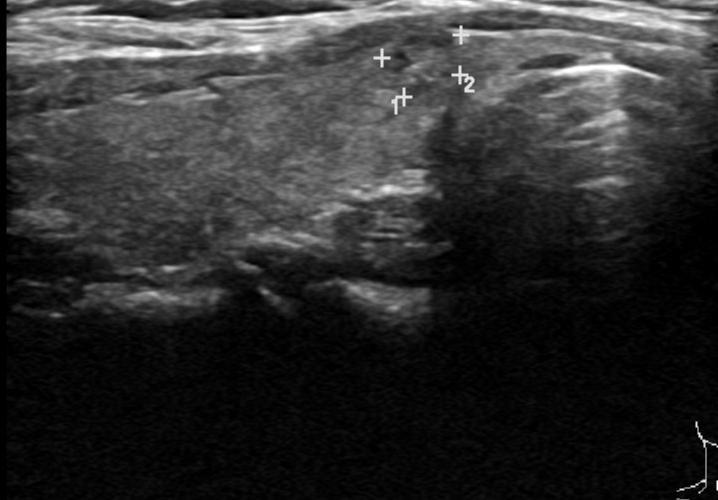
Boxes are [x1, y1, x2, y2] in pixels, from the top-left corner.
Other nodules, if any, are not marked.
Grey-scale thyroid ultrasound image.
{"nodules": [{"box": [388, 30, 452, 93]}], "biopsy": "benign"}